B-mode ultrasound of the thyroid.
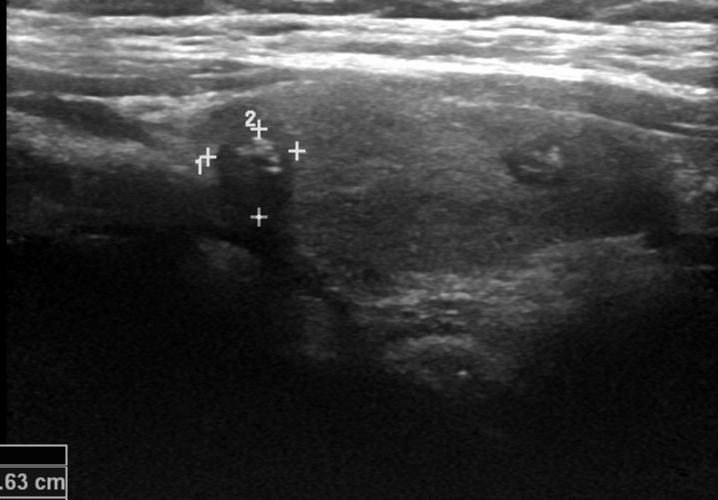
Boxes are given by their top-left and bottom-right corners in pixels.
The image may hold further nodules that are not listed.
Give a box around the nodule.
At (495,127) to (577,197).
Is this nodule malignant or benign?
Biopsy showed a malignant nodule.